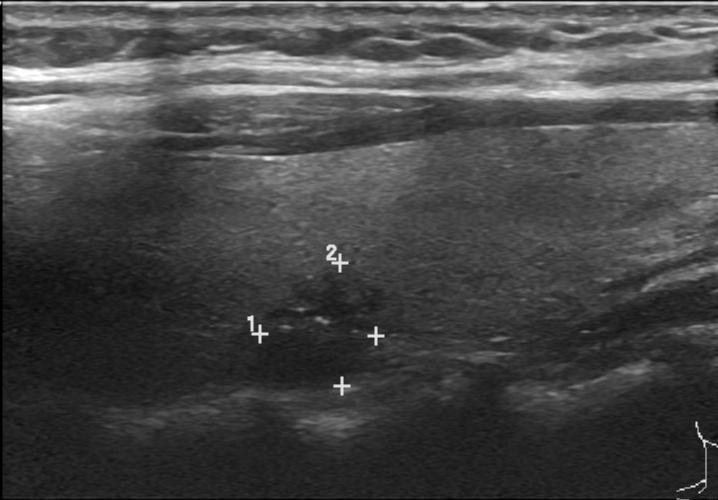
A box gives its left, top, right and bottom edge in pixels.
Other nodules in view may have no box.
Ultrasound of the thyroid gland, two-dimensional grey-scale view.
{"nodules": [{"box": [261, 266, 372, 388]}], "biopsy": "malignant"}